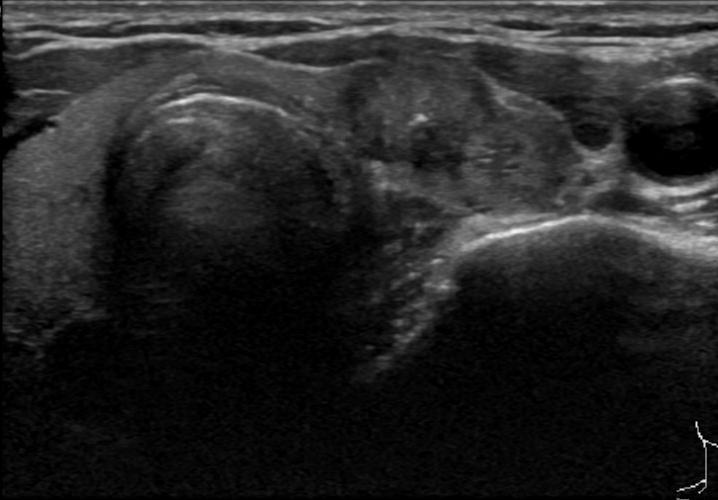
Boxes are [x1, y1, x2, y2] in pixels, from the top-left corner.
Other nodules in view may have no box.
Thyroid sonogram, B-mode.
Thyroid nodule at [336, 47, 497, 186]. It was malignant on biopsy.